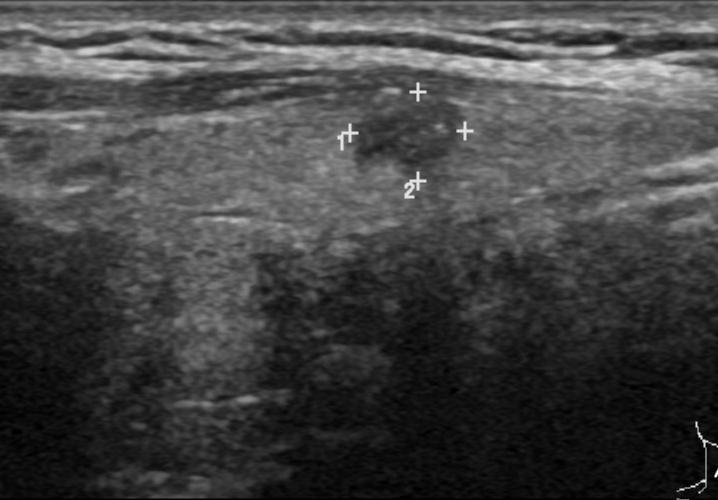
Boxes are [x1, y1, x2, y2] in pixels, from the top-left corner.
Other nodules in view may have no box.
Neck ultrasound showing the thyroid, grey scale.
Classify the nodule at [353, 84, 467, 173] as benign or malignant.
Malignant on biopsy.